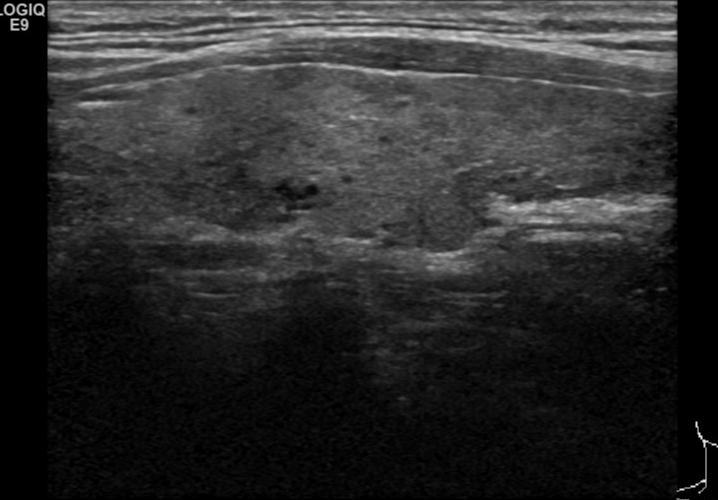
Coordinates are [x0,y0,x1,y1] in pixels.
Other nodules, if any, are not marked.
Grey-scale thyroid ultrasound image.
The nodule is at [269,173,330,212]. Its width is under a tenth of the image's. Benign on biopsy.